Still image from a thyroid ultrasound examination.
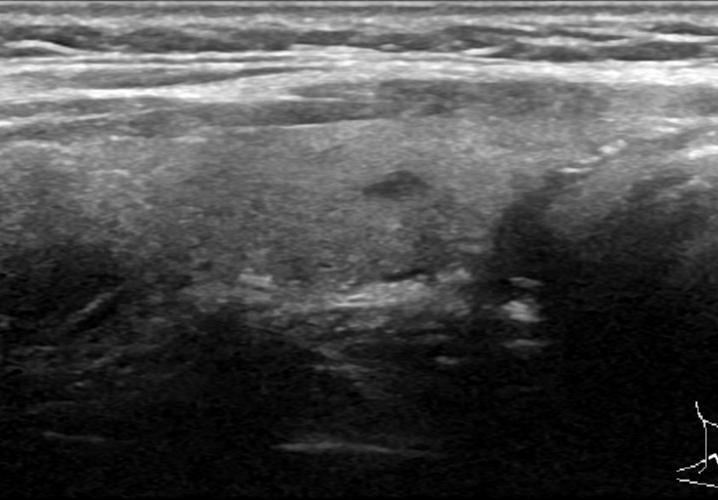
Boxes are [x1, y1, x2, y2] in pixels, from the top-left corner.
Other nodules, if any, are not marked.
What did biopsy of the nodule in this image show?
Benign.
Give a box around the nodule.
At [362, 166, 437, 208].